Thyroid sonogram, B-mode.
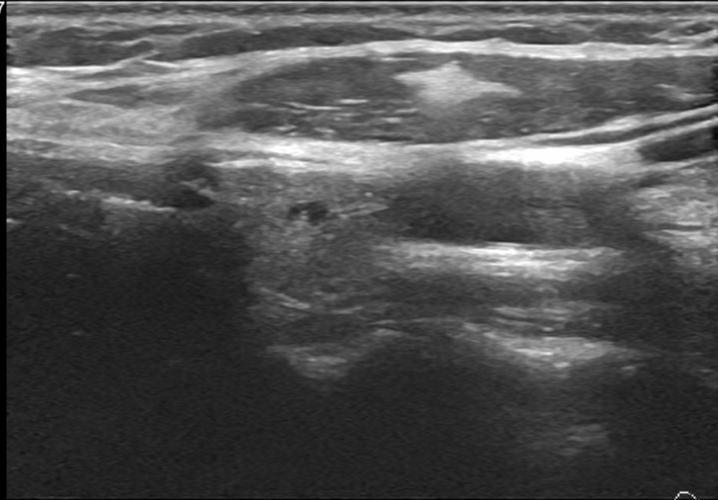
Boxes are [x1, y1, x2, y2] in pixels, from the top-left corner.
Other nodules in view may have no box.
{"nodules": [{"box": [281, 188, 337, 238]}], "biopsy": "benign"}